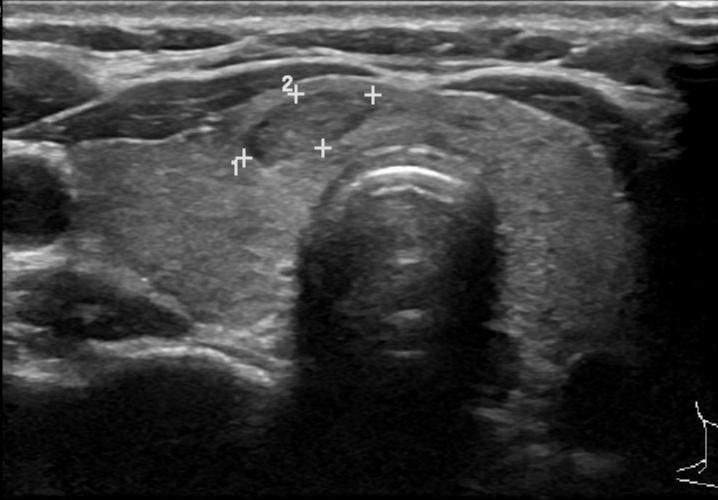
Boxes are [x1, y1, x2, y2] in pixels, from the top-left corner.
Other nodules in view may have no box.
Still image from a thyroid ultrasound examination.
A thyroid nodule is seen at [241, 93, 372, 164]. Biopsy confirmed a benign nodule.